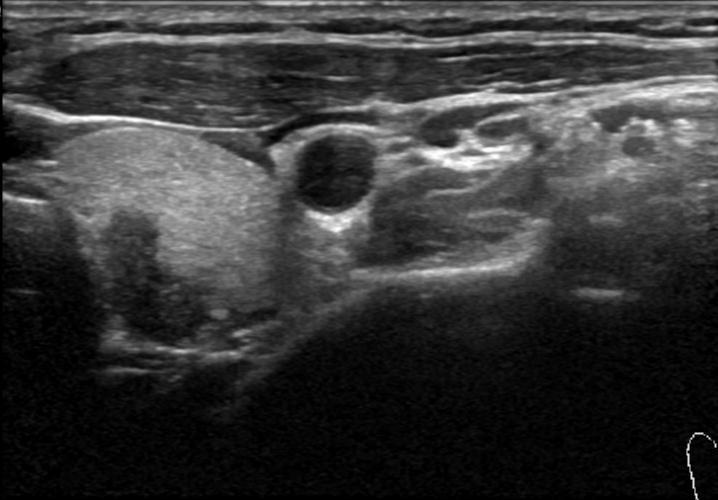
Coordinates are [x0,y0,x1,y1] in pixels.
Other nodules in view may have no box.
Neck ultrasound showing the thyroid, grey scale.
A malignant thyroid nodule, confirmed by biopsy, at [97,202,205,344].